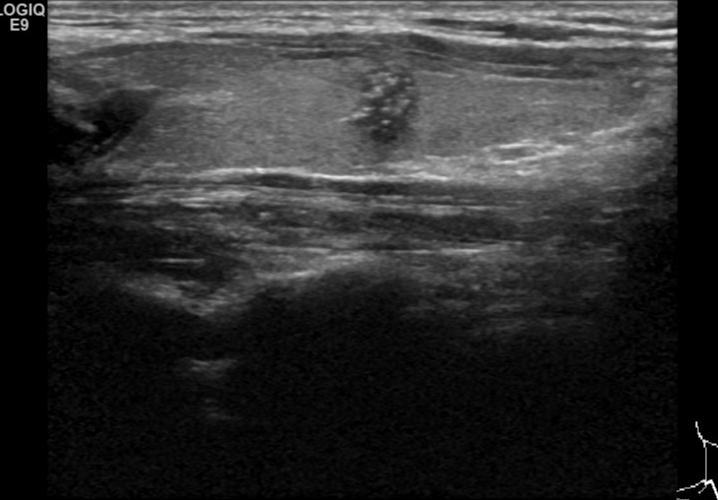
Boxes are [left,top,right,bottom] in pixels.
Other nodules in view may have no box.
Thyroid sonogram, B-mode.
Finding: A thyroid nodule occupies [345,54,432,152]. Its width is about an eighth of the image's.
Outcome: Malignant.